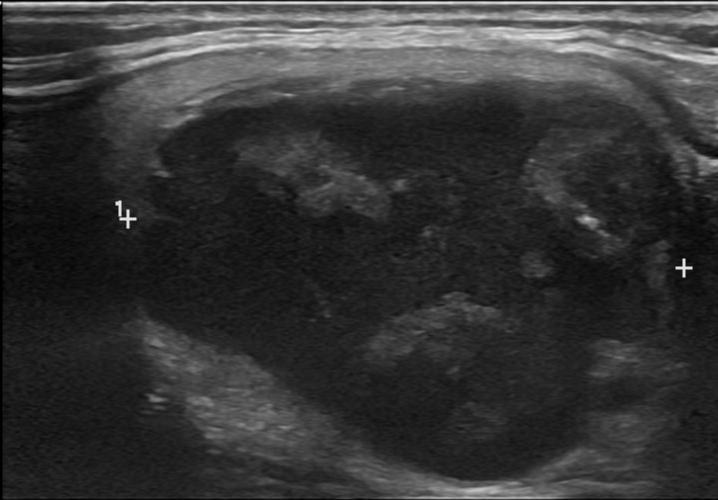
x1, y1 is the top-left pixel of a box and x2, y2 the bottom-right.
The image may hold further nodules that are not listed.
Still image from a thyroid ultrasound examination.
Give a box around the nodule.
The nodule is at (x1=130 y1=68 x2=677 y2=487).
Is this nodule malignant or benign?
Biopsy showed a benign nodule.